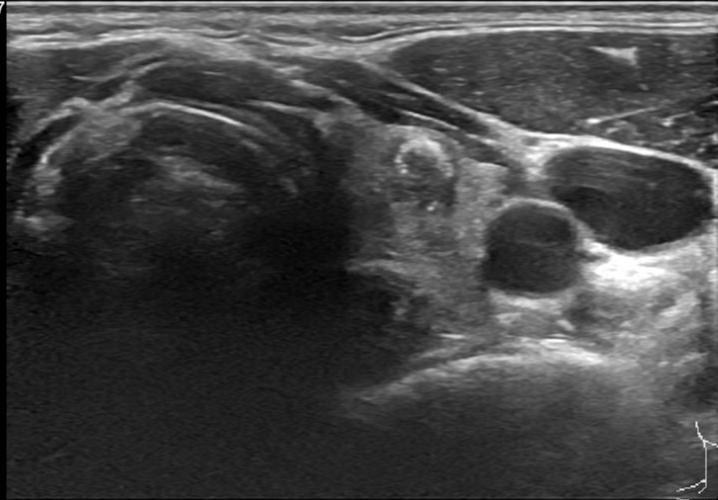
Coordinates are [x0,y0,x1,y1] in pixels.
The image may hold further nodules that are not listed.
B-mode thyroid ultrasound.
{"nodules": [{"box": [384,133,462,214]}], "biopsy": "malignant"}